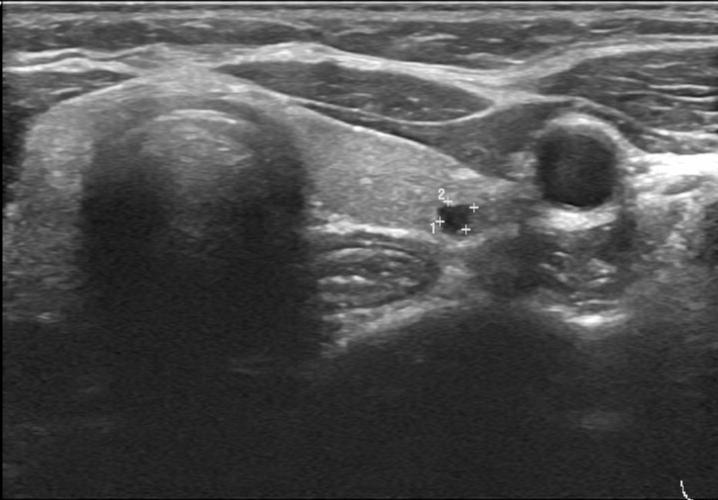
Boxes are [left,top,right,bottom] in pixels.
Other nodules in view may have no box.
B-mode thyroid ultrasound.
{"nodules": [{"box": [434,195,473,242]}], "biopsy": "benign"}